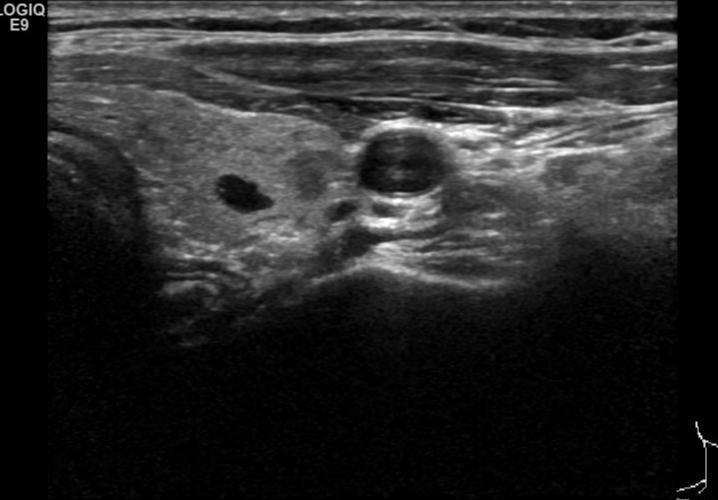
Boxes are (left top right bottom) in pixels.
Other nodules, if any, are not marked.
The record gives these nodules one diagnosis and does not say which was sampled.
Ultrasound of the thyroid gland, two-dimensional grey-scale view.
There are two marked nodules: (209 163 280 226); (281 143 336 211) (left to right). The diagnosis recorded for this image is benign.